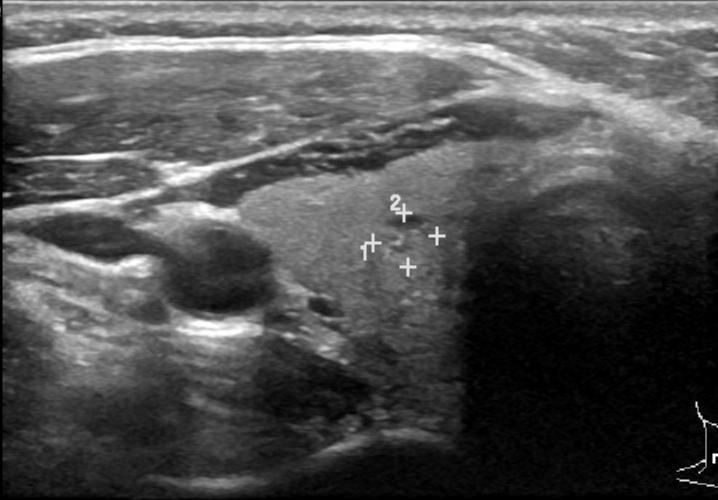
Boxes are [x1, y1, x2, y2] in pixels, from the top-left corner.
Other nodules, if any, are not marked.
B-mode ultrasound of the thyroid.
Finding: A thyroid nodule is seen at [372, 218, 427, 267].
Outcome: Benign nodule.